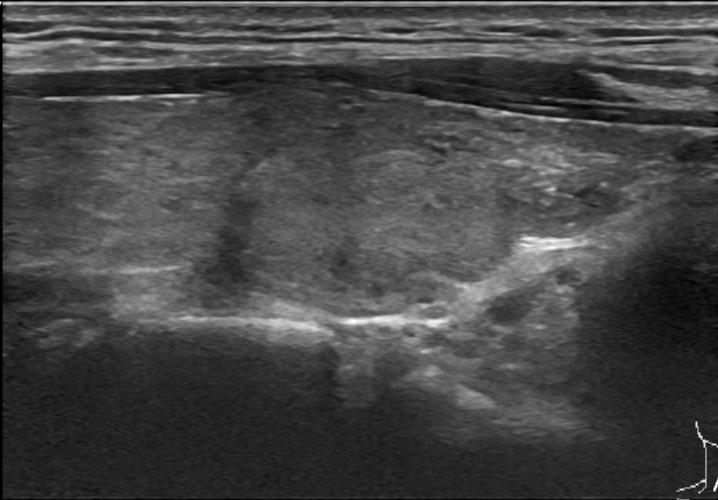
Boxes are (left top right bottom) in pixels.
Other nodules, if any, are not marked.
Thyroid sonogram, B-mode.
At (213 115 541 312) there is a thyroid nodule that proved benign on biopsy. Its width is about half of the image's.